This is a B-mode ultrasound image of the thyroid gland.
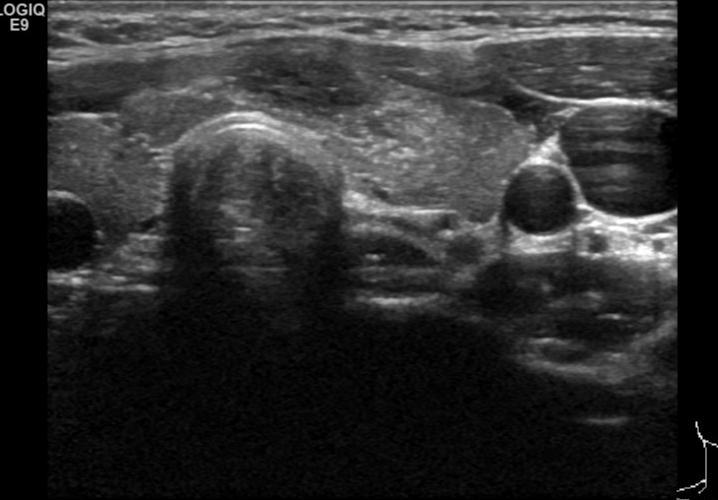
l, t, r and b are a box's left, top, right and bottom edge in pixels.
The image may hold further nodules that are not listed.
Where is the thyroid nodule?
At (l=219, t=40, r=428, b=171).
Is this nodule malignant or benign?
It was malignant on biopsy.